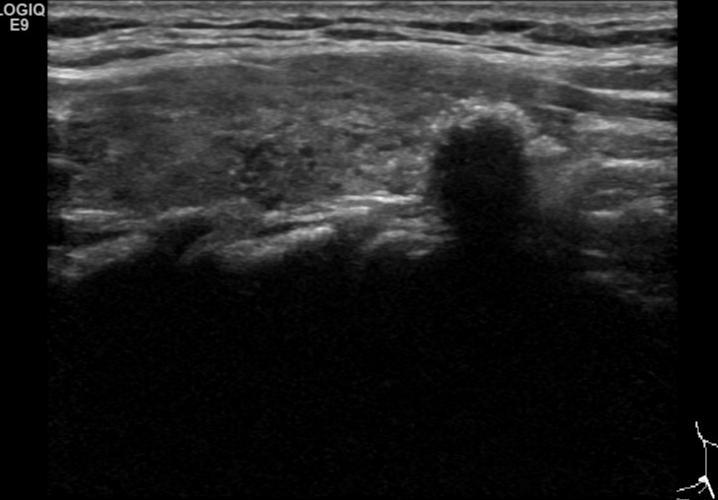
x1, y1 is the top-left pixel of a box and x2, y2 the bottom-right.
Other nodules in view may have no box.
Grey-scale thyroid ultrasound image.
FINDINGS
A thyroid nodule occupies (x1=400 y1=82 x2=538 y2=226).
BIOPSY
Malignant nodule.